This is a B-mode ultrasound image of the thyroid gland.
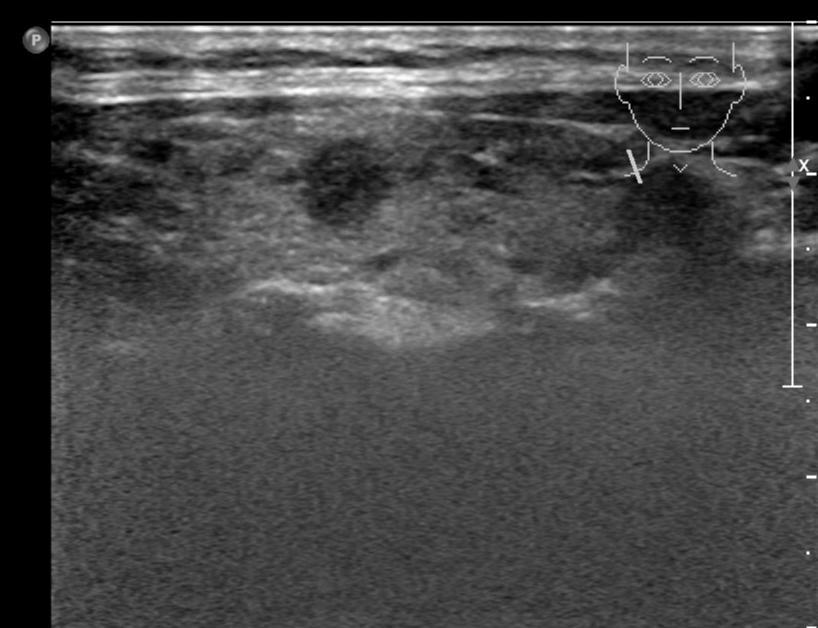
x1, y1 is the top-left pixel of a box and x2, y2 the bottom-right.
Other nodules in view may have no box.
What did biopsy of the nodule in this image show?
Biopsy showed a malignant nodule.
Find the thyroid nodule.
At (x1=286 y1=129 x2=401 y2=245).